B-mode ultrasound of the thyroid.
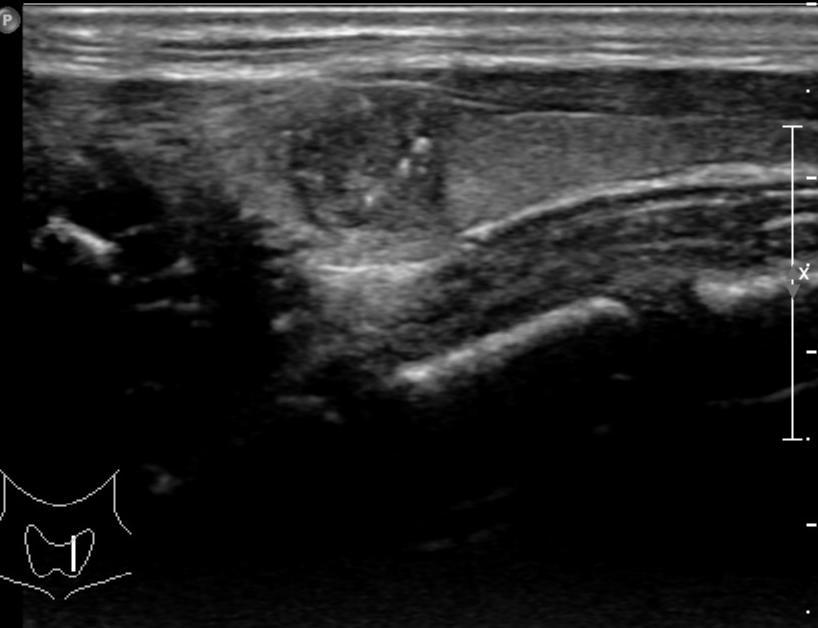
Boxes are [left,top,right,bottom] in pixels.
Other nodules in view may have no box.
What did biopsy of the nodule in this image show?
Malignant.
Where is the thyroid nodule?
The nodule is at [280,81,460,243].